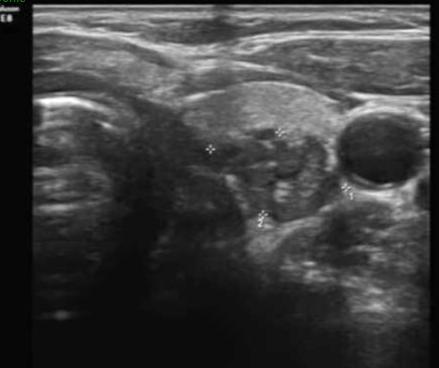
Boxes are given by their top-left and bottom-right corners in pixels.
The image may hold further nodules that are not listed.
This is a B-mode ultrasound image of the thyroid gland.
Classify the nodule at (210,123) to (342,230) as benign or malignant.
Biopsy showed a malignant nodule.